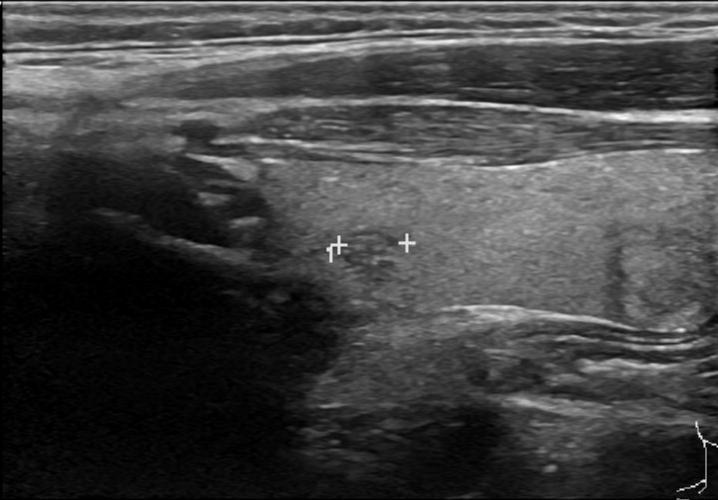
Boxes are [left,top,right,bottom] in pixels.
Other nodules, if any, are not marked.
Ultrasound of the thyroid gland, two-dimensional grey-scale view.
{"nodules": [{"box": [337,221,396,281]}], "biopsy": "benign"}